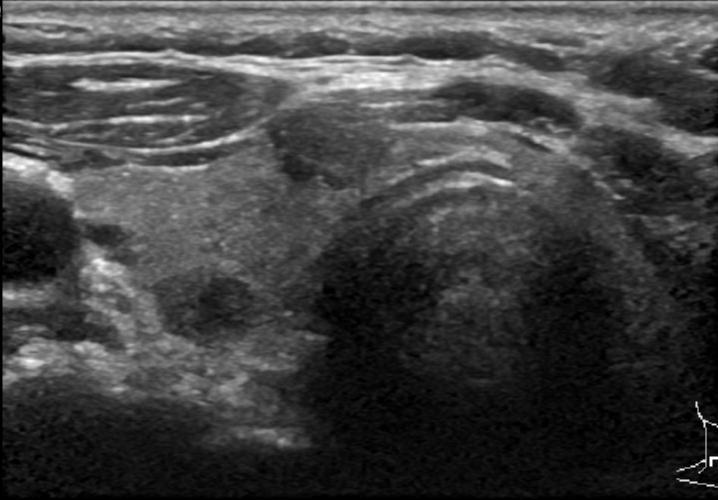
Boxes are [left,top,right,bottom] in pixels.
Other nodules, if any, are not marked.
Ultrasound of the thyroid gland, two-dimensional grey-scale view.
{"nodules": [{"box": [266,88,398,190]}], "biopsy": "malignant"}